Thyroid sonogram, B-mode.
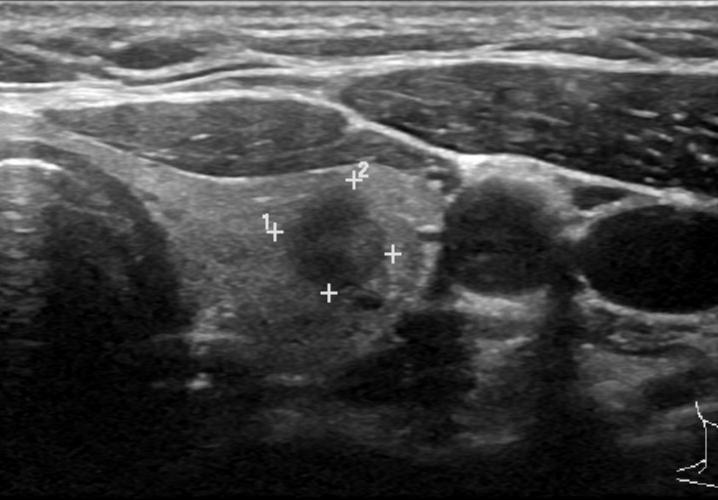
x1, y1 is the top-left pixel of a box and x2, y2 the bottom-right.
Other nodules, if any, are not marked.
The nodule is at (x1=280 y1=180 x2=392 y2=294). It was malignant on biopsy.